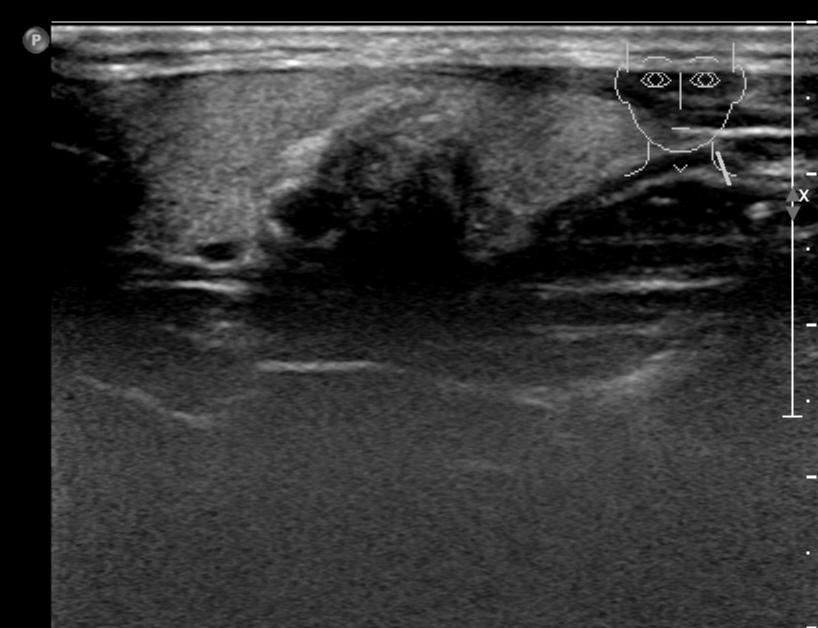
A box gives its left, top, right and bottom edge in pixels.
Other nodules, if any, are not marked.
Still image from a thyroid ultrasound examination.
FINDINGS
A nodule lies at [256, 78, 493, 268].
BIOPSY
Malignant.